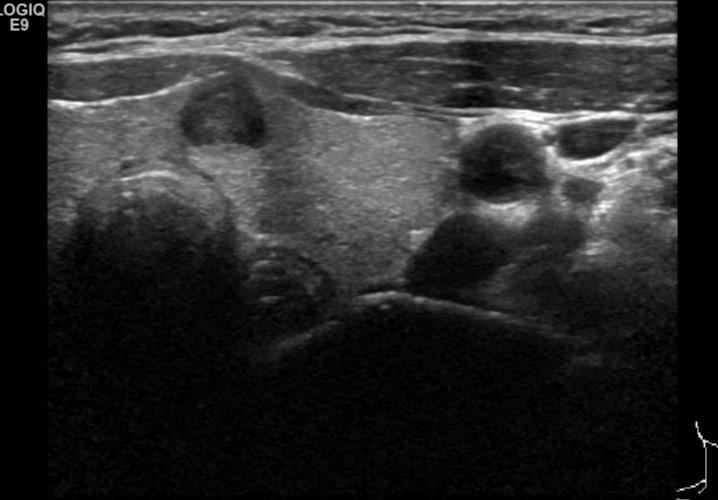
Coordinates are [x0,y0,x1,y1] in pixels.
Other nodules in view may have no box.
B-mode thyroid ultrasound.
Nodule: [175,63,281,156]
Biopsy result: malignant